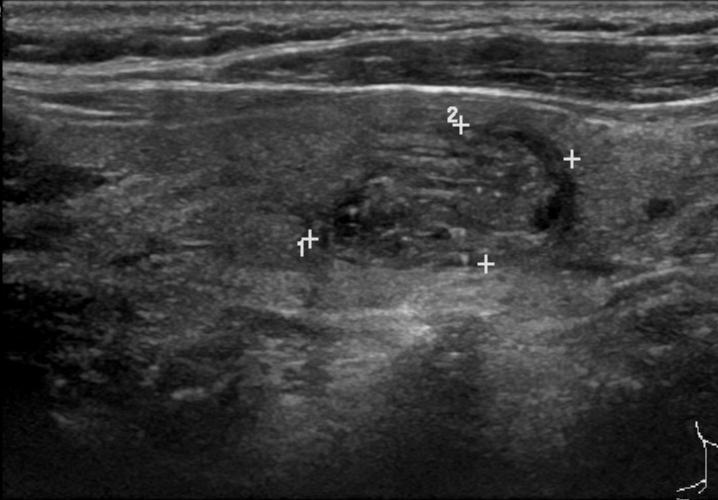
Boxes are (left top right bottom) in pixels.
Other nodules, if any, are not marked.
Still image from a thyroid ultrasound examination.
At (305 119 571 269) there is a thyroid nodule that proved benign on biopsy.